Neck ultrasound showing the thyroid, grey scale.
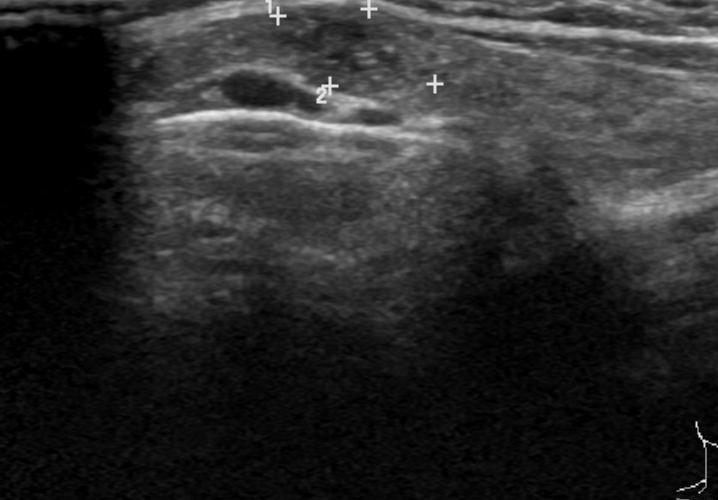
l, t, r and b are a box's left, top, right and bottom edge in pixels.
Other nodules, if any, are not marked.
Findings: A nodule lies at (l=259, t=10, r=430, b=94). Its width is about a quarter of the image's.
Pathology: Malignant.